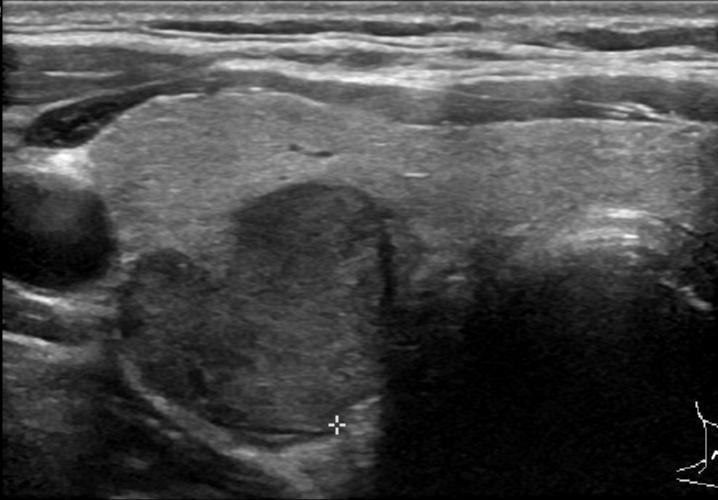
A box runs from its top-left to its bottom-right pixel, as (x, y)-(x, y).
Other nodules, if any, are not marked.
B-mode thyroid ultrasound.
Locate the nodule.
At (103, 166)-(406, 459).
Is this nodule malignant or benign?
Malignant.